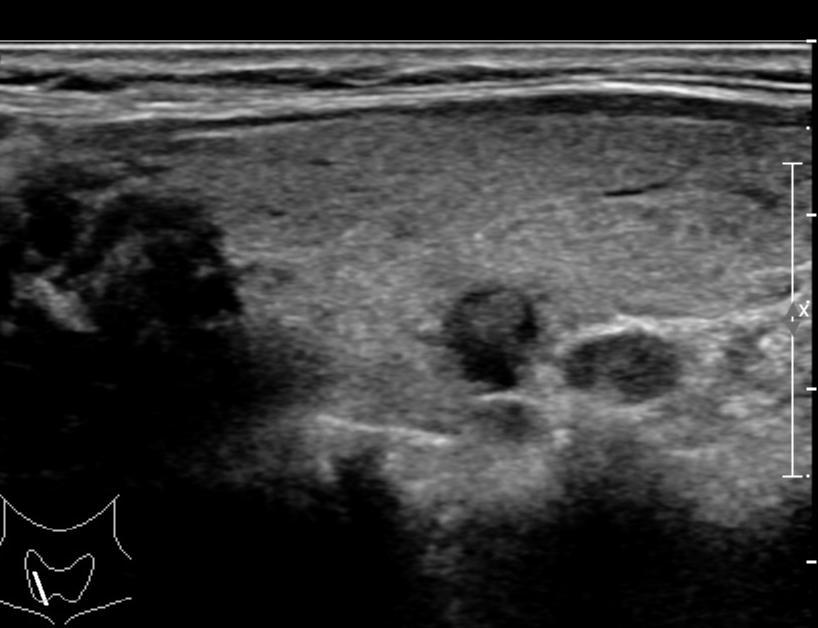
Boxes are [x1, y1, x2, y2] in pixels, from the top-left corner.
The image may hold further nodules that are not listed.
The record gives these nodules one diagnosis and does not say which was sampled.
Ultrasound of the thyroid gland, two-dimensional grey-scale view.
Two nodules are marked, from left to right: [438, 269, 544, 390]; [557, 316, 689, 413]. Recorded diagnosis for the nodules together: malignant.